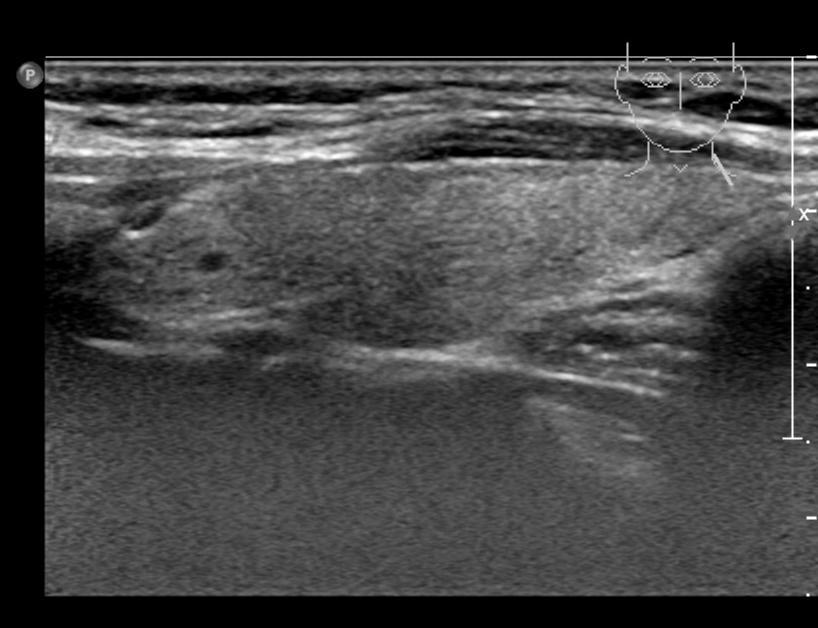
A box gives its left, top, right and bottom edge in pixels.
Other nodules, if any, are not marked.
Neck ultrasound showing the thyroid, grey scale.
There is a thyroid nodule at [191, 245, 233, 279]. Biopsy result: benign.